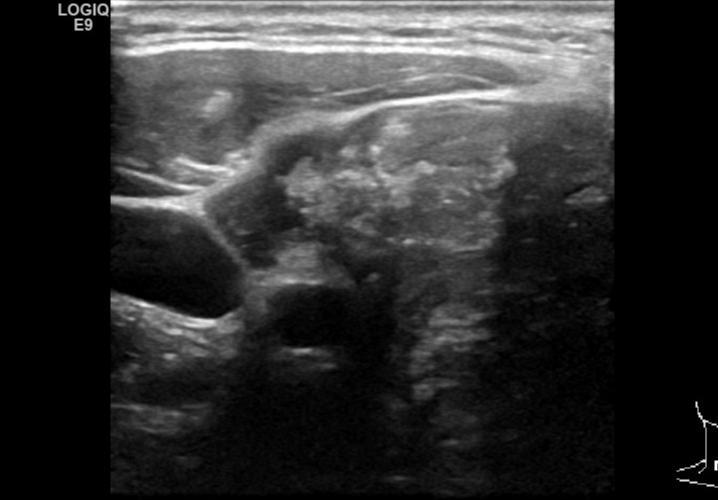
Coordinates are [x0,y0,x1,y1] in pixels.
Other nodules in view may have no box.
Ultrasound of the thyroid gland, two-dimensional grey-scale view.
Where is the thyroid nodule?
[280,127,527,266]
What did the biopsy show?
It was malignant on biopsy.